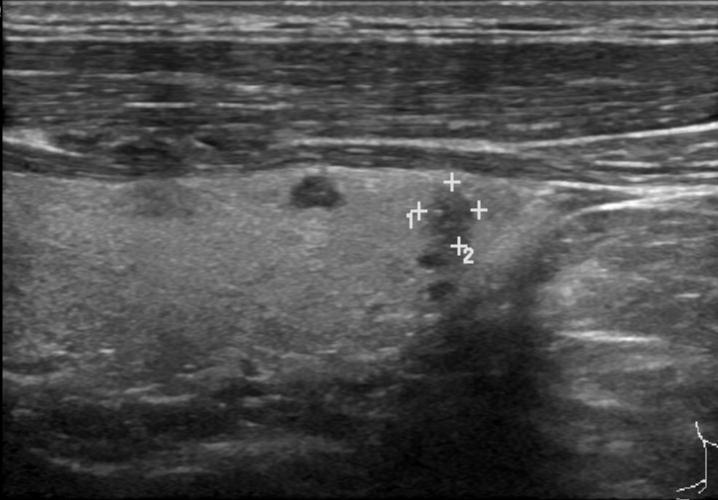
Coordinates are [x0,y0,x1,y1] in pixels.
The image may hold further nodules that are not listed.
This is a B-mode ultrasound image of the thyroid gland.
{"nodules": [{"box": [417,180,474,250]}], "biopsy": "malignant"}